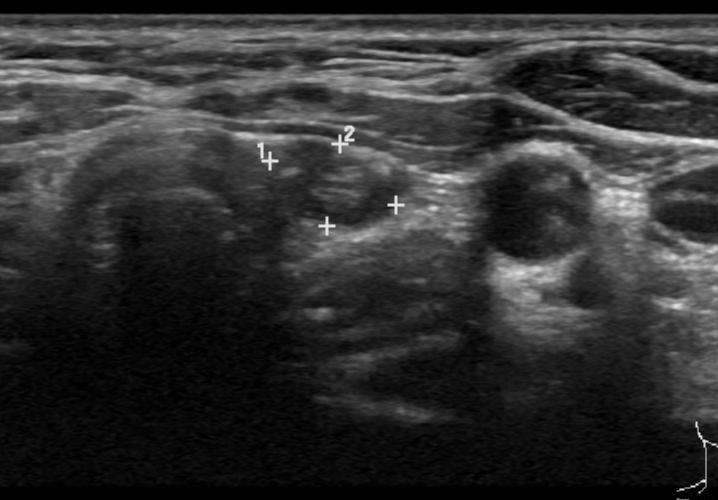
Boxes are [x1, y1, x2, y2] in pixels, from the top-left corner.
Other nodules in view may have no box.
Thyroid sonogram, B-mode.
{"nodules": [{"box": [275, 133, 390, 234]}], "biopsy": "benign"}